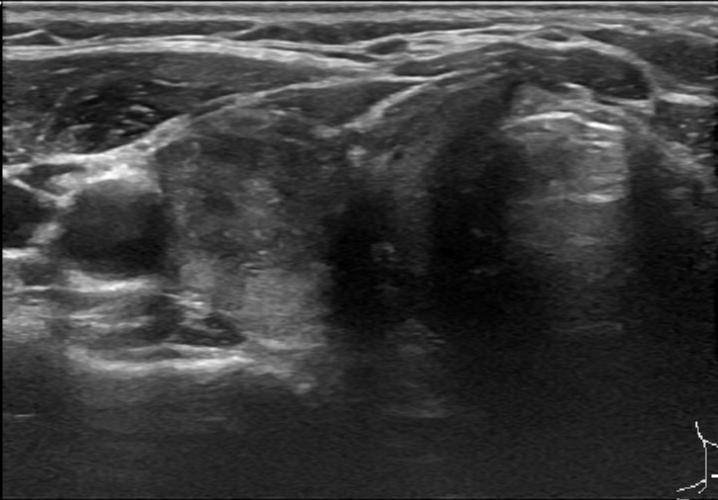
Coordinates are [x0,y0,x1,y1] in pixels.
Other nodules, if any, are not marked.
B-mode thyroid ultrasound.
A malignant thyroid nodule, confirmed by biopsy, at [151,121,346,271]. It spans about a quarter of the image width.